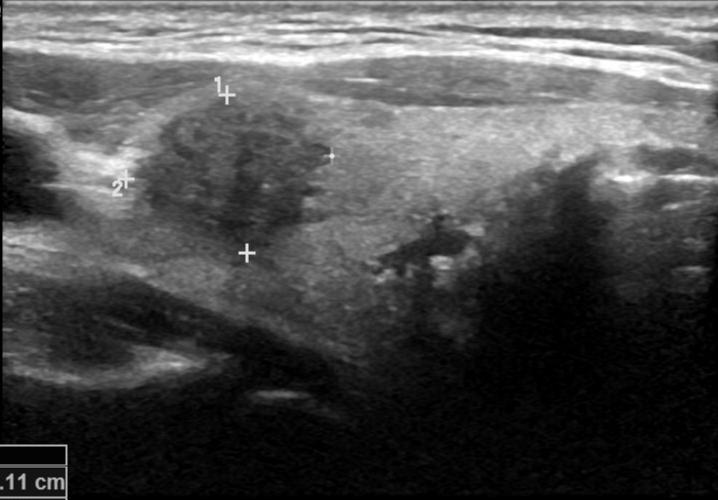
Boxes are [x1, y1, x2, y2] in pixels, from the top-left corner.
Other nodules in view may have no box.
Neck ultrasound showing the thyroid, grey scale.
Nodule: [128, 97, 326, 252]
Biopsy result: malignant